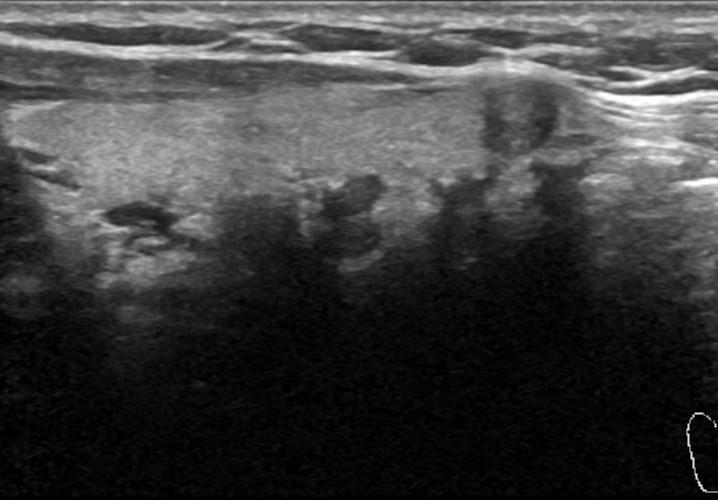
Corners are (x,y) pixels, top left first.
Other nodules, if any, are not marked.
Ultrasound of the thyroid gland, two-dimensional grey-scale view.
Findings: A thyroid nodule occupies (470,77) to (566,166). Its width is about an eighth of the image's.
Pathology: Malignant.